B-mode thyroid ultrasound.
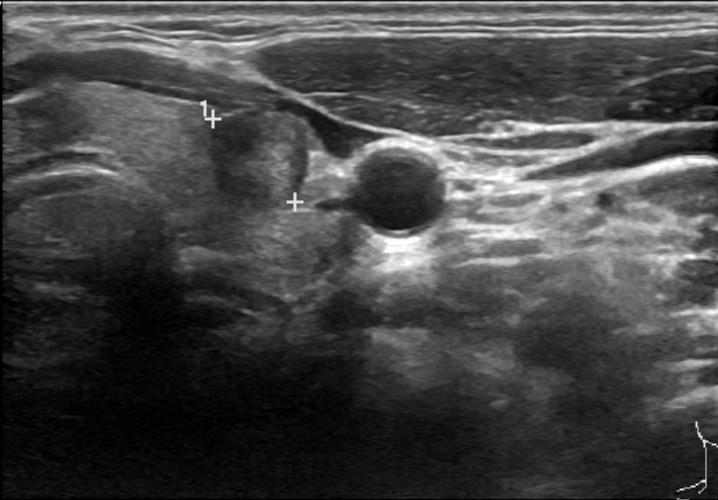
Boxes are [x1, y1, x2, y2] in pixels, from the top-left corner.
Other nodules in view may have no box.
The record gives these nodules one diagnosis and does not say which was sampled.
Location 1: [11, 89, 104, 147]
Location 2: [209, 95, 315, 215]
Diagnosis: malignant (for the image as a whole)